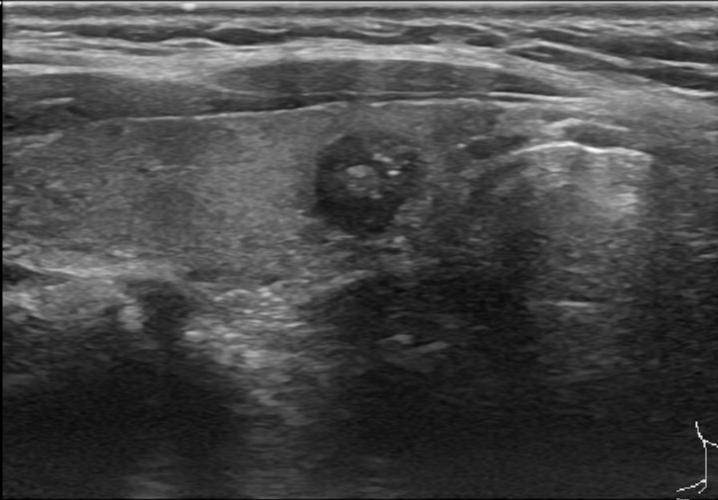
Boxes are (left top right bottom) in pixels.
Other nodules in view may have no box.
Thyroid sonogram, B-mode.
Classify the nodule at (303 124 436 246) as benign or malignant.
Malignant.